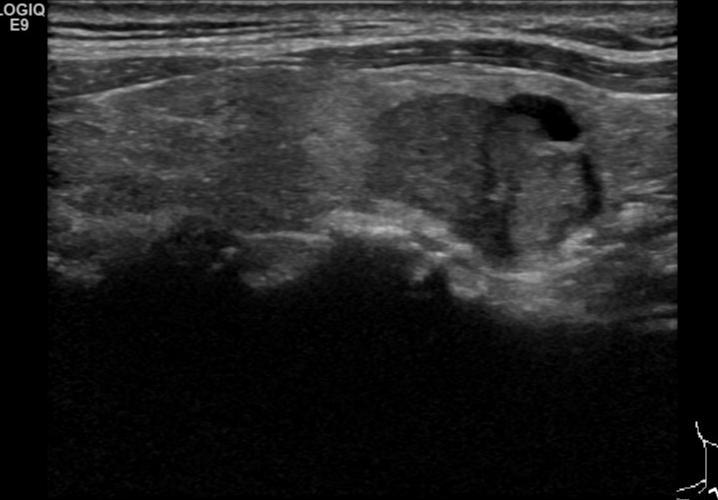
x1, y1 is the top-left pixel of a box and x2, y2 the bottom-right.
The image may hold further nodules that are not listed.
Ultrasound of the thyroid gland, two-dimensional grey-scale view.
There is a thyroid nodule at (x1=357 y1=77 x2=617 y2=267). Biopsy result: malignant.